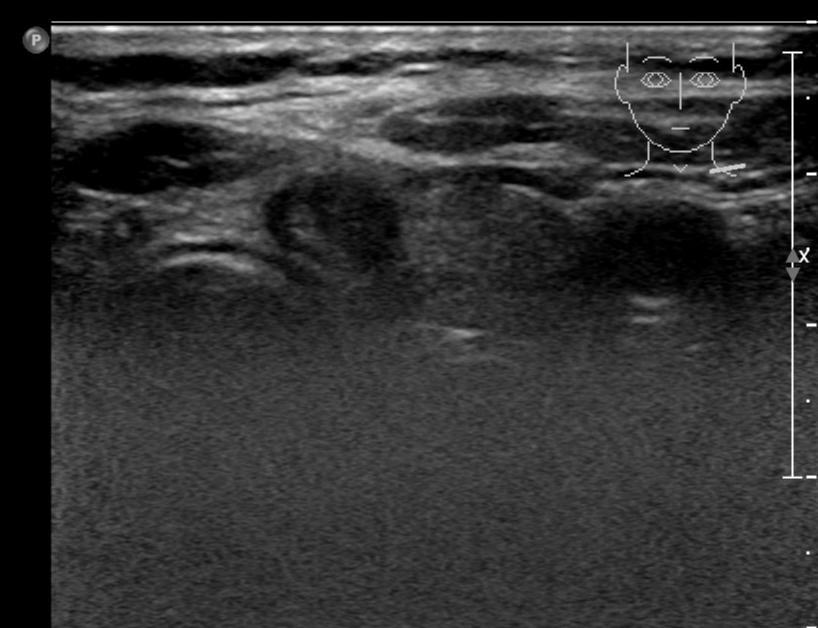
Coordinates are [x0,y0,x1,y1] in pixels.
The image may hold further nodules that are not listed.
Grey-scale thyroid ultrasound image.
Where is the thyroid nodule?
[252,159,419,276]
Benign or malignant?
Biopsy showed a malignant nodule.